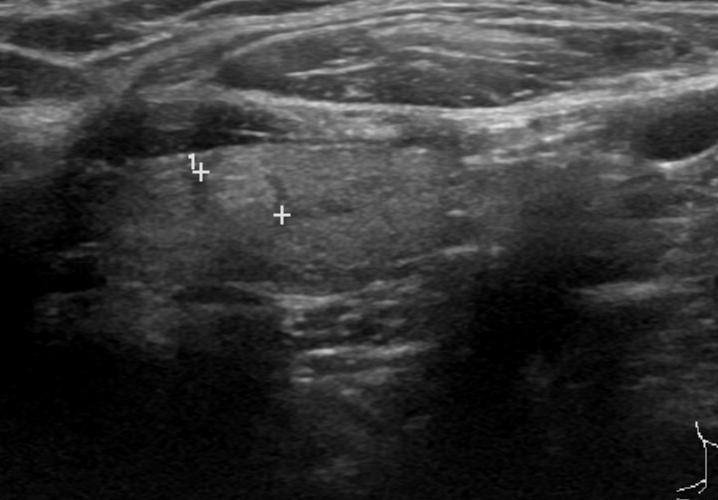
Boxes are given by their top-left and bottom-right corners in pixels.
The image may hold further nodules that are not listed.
This is a B-mode ultrasound image of the thyroid gland.
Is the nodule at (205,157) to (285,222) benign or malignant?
Benign.